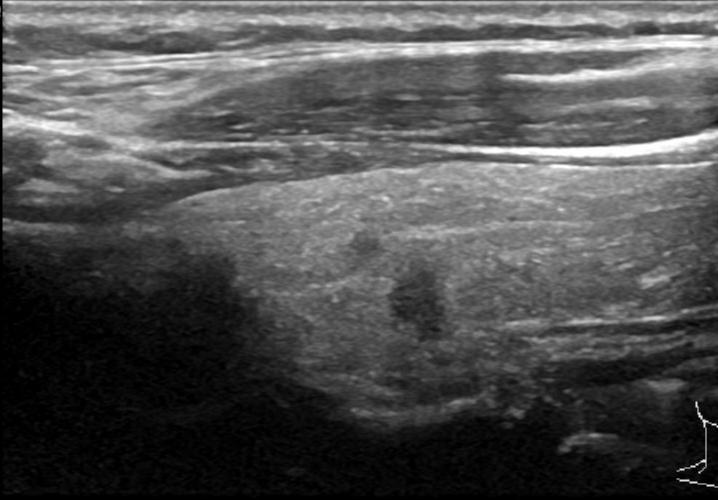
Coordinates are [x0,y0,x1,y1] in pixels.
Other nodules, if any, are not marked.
B-mode ultrasound of the thyroid.
{"nodules": [{"box": [382,255,461,357]}], "biopsy": "malignant"}